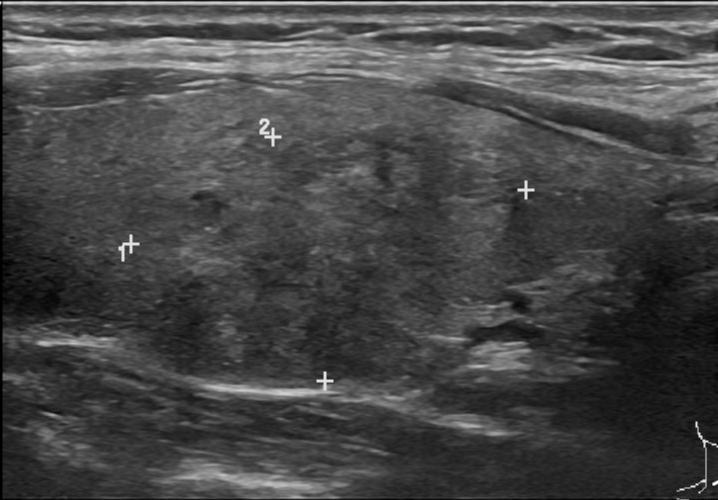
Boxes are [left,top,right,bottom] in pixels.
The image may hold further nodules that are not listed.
B-mode ultrasound of the thyroid.
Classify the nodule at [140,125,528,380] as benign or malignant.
Benign.